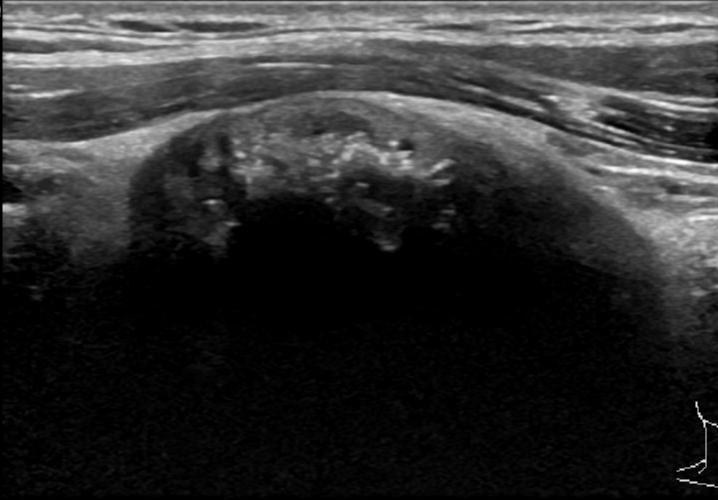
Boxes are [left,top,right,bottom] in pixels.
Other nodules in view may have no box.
This is a B-mode ultrasound image of the thyroid gland.
The nodule is at [109,88,522,305]. The biopsy-confirmed diagnosis is malignant.